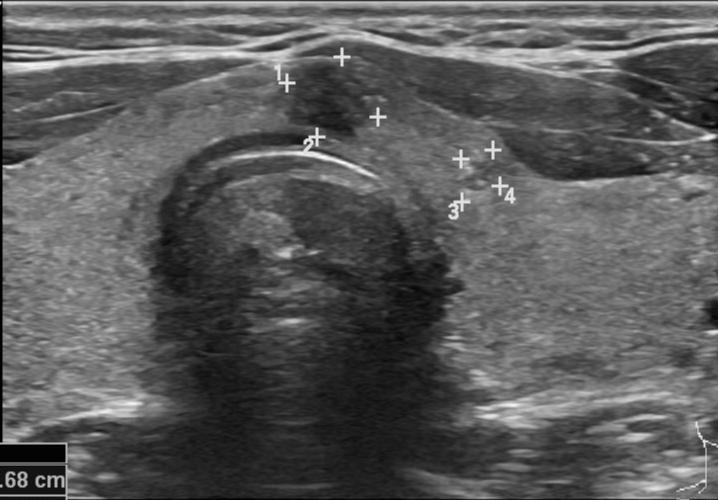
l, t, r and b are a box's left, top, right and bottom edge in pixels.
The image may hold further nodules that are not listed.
B-mode ultrasound of the thyroid.
FINDINGS
A thyroid nodule occupies (l=285, t=55, r=376, b=142).
BIOPSY
Malignant.